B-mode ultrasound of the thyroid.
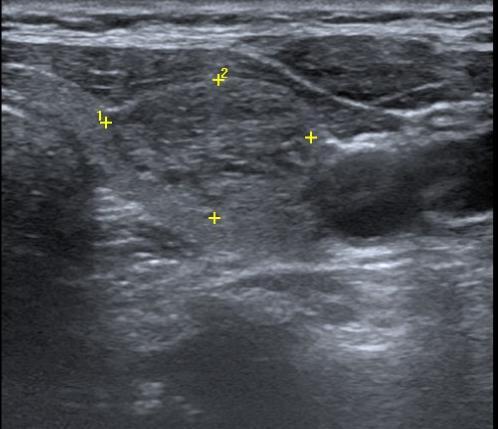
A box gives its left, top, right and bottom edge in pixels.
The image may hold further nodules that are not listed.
Pathology: benign
Location: [109, 81, 307, 208]